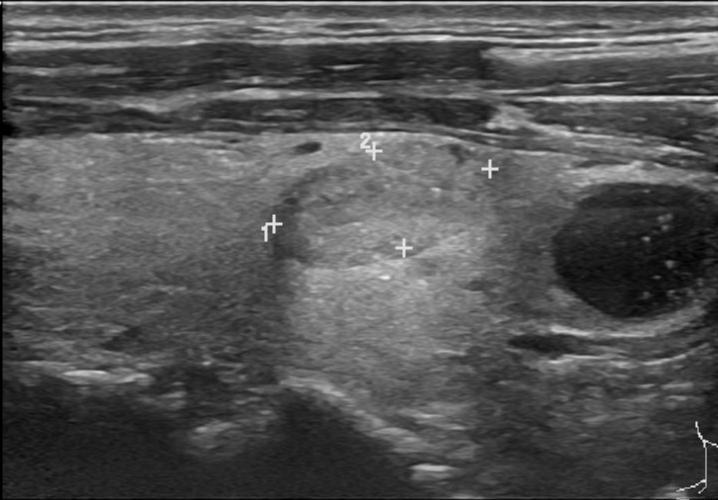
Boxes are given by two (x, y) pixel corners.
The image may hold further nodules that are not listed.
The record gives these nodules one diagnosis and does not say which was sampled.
B-mode thyroid ultrasound.
Two nodules are marked, from left to right: (272, 148)-(482, 270); (548, 173)-(718, 331). The diagnosis recorded for this image is benign.